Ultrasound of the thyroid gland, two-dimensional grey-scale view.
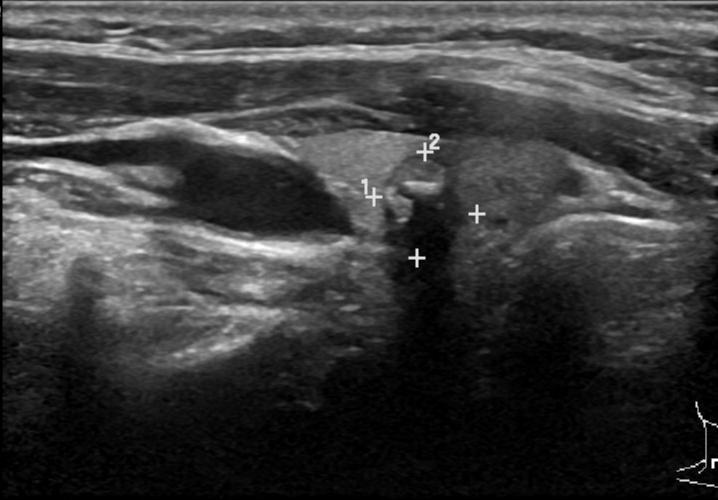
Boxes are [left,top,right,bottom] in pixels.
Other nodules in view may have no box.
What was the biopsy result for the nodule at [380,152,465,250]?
Malignant.